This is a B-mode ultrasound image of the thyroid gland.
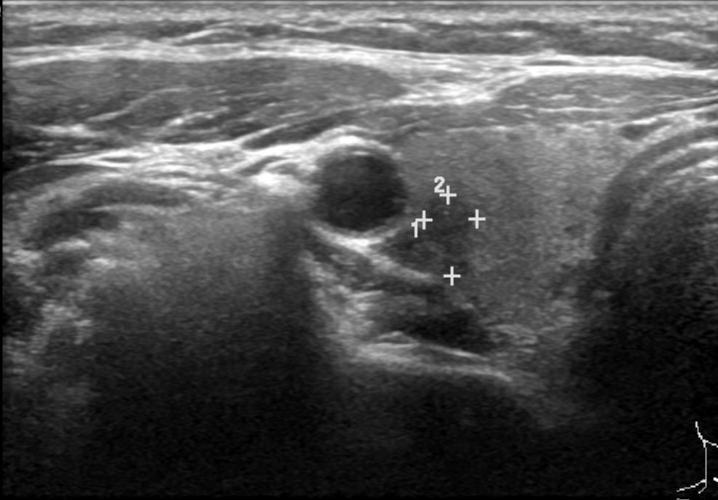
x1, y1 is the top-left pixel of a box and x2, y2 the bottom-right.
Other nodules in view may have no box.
Nodule: (x1=426 y1=194 x2=473 y2=258)
Biopsy result: malignant